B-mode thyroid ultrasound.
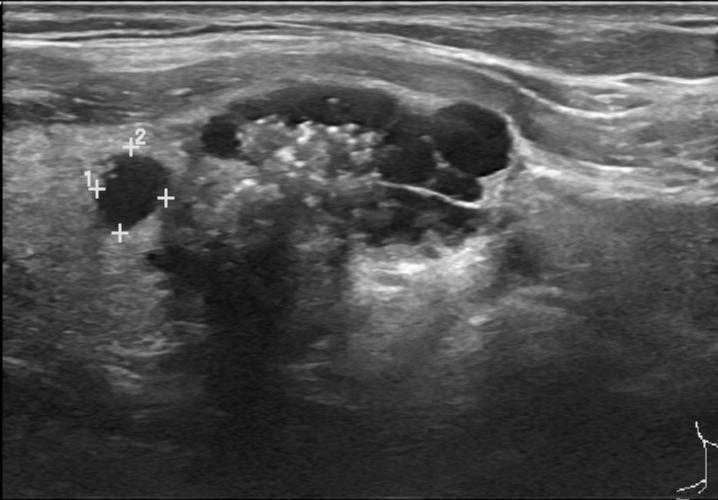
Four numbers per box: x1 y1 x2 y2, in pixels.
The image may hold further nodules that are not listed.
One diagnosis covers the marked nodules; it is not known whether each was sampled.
Findings: Two nodules are marked, from left to right: (90 148 168 231); (199 75 529 270).
Recorded diagnosis: Malignant (one diagnosis for the nodules together).